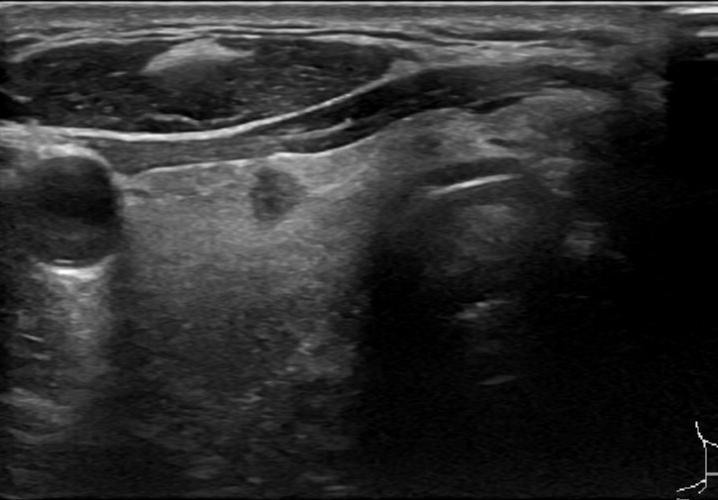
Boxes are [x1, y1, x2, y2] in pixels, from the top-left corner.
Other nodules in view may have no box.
Grey-scale thyroid ultrasound image.
A thyroid nodule is seen at [239, 152, 313, 232]. It was malignant on biopsy.